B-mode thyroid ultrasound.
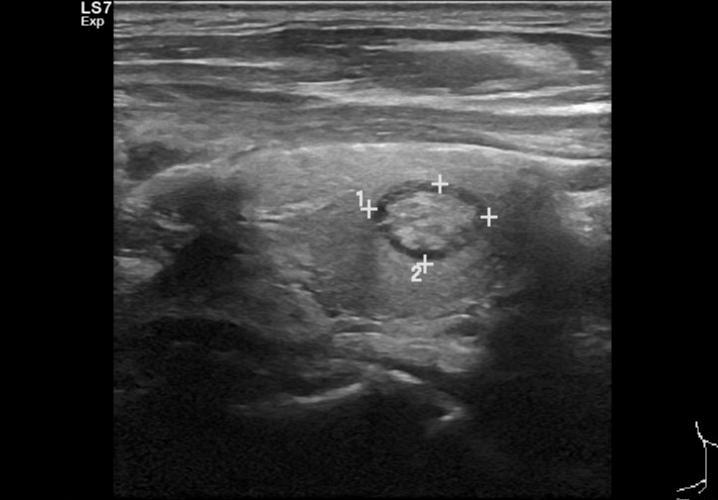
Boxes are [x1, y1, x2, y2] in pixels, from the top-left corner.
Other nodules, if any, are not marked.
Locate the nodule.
The nodule is at [376, 179, 488, 260].
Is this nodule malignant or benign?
Biopsy showed a benign nodule.